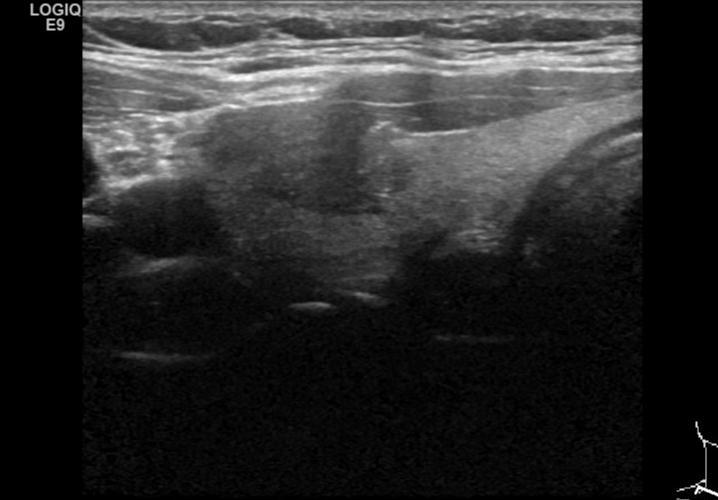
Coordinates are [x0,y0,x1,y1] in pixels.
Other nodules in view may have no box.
This is a B-mode ultrasound image of the thyroid gland.
There is a thyroid nodule at [200,97,416,218]. Malignant on biopsy.